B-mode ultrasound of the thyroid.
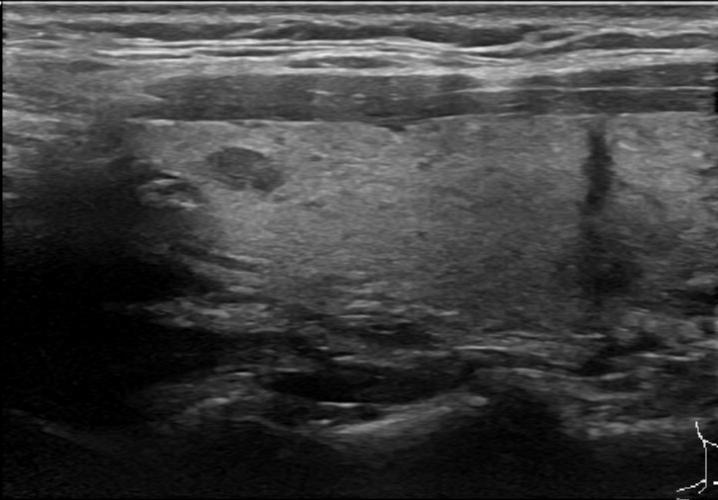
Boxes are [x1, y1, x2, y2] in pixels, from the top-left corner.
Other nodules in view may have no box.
Ultrasound: The nodule is at [199, 135, 293, 204].
Biopsy: Benign nodule.